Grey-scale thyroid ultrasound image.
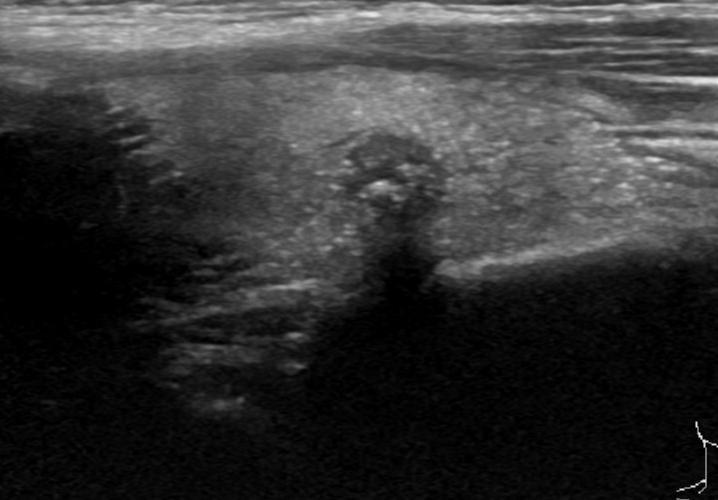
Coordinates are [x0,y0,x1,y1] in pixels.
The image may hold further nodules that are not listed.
Findings: The nodule is at [338,127,458,230].
Pathology: Malignant.